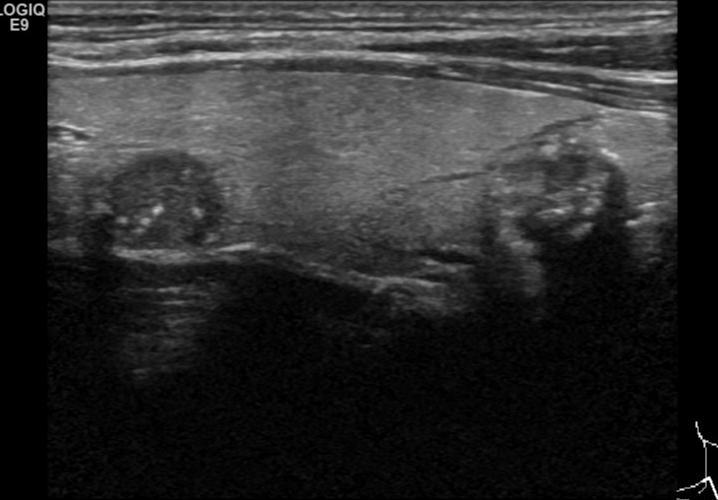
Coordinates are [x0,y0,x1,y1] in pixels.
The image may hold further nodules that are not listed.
Ultrasound of the thyroid gland, two-dimensional grey-scale view.
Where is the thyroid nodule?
[93,143,235,250]
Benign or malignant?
Malignant.